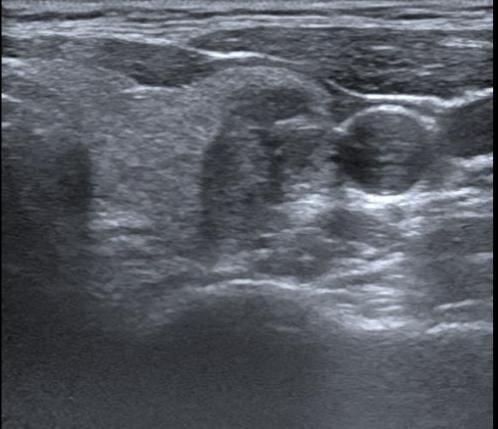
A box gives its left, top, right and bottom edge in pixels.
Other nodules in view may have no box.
Ultrasound of the thyroid gland, two-dimensional grey-scale view.
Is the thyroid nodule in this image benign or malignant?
It was malignant on biopsy.
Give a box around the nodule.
[192, 71, 338, 271]